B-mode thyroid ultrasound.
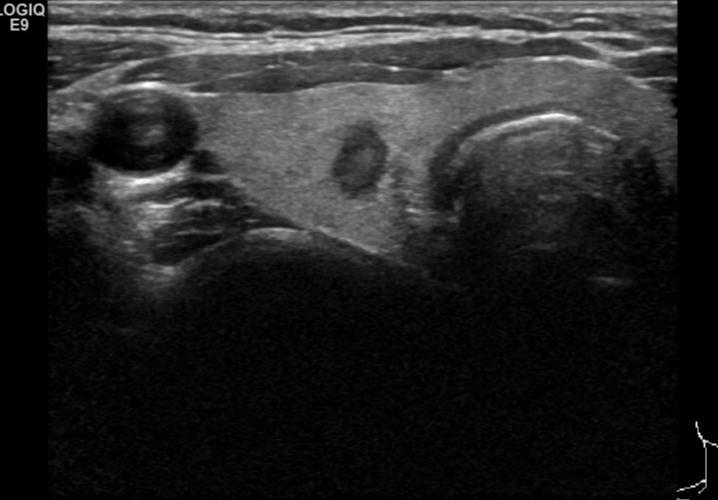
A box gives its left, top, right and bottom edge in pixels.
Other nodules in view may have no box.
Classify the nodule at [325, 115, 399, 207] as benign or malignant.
Malignant.